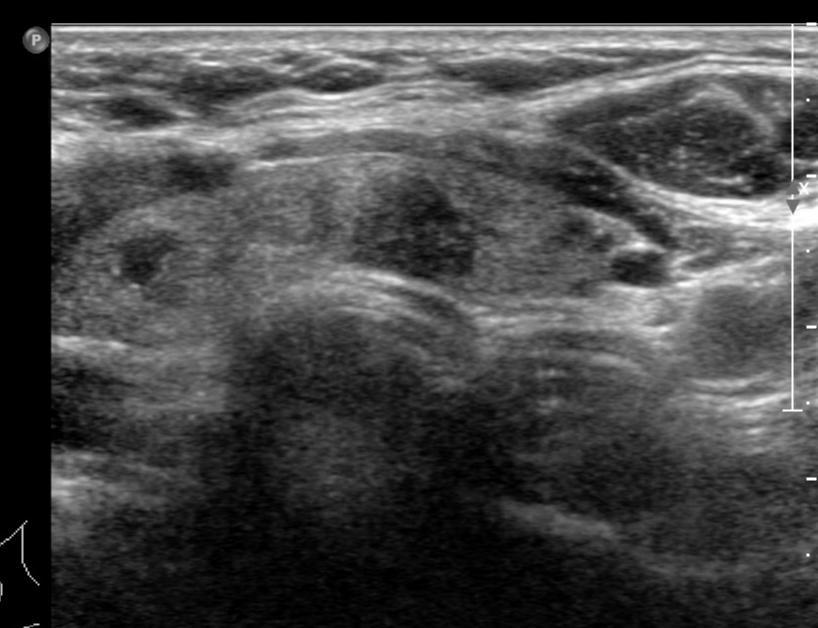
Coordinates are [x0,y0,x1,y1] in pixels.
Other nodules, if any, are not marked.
B-mode thyroid ultrasound.
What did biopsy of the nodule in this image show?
It was malignant on biopsy.
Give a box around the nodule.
The nodule is at [350,156,493,286].